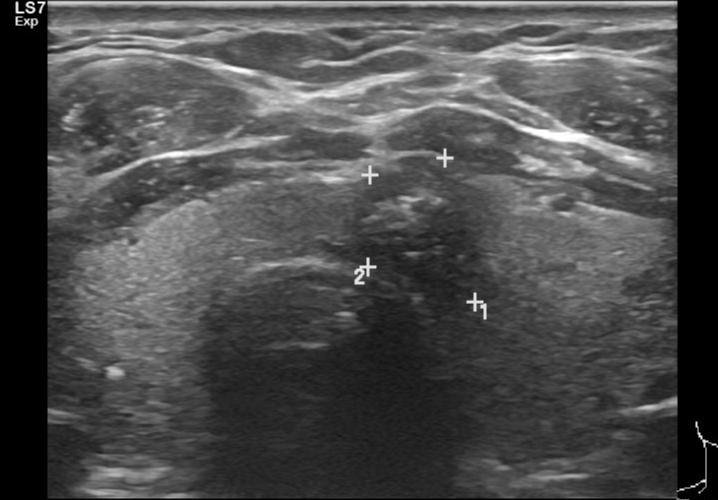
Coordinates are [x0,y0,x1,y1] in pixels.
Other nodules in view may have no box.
Thyroid sonogram, B-mode.
biopsy: malignant
nodule box: [356,159,476,292]